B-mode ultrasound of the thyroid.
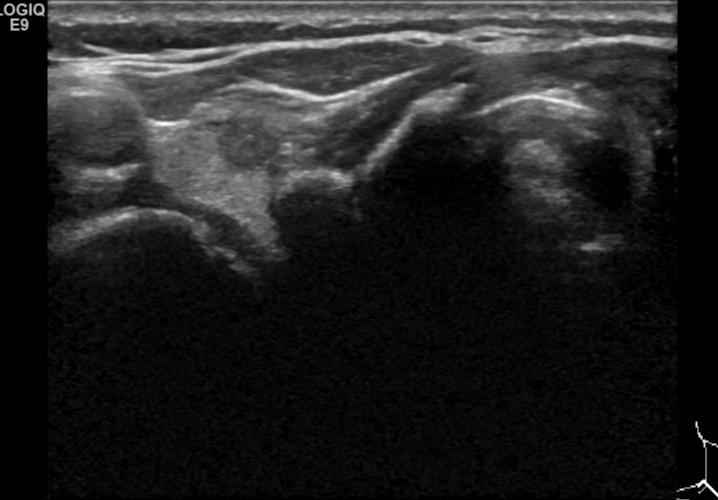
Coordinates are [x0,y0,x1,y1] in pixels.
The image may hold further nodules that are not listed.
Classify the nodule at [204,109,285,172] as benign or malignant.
Malignant on biopsy.